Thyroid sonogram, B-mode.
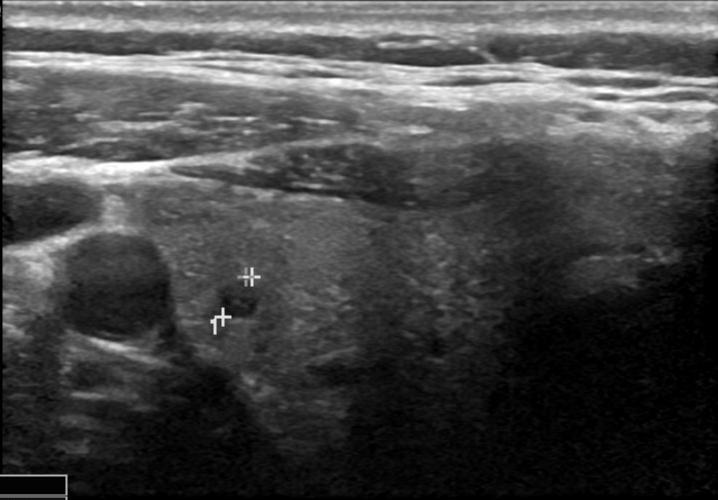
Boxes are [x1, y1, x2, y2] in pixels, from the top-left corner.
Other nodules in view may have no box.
{"nodules": [{"box": [215, 280, 266, 319]}], "biopsy": "benign"}